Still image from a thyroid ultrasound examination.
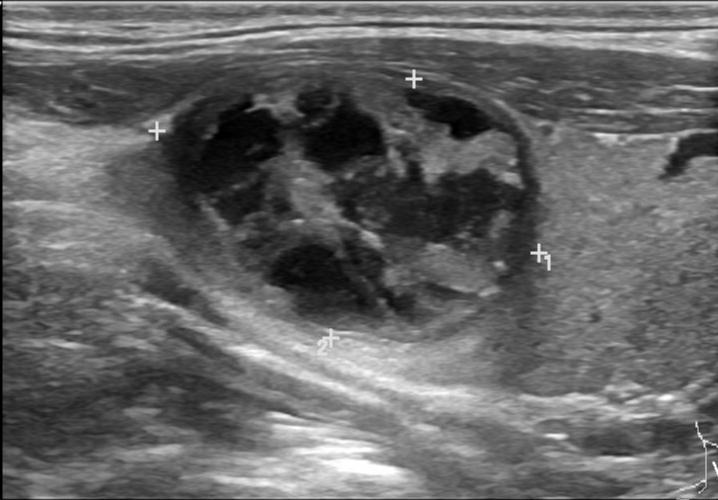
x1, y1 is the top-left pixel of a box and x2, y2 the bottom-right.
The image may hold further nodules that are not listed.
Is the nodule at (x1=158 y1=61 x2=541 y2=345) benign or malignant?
Benign.